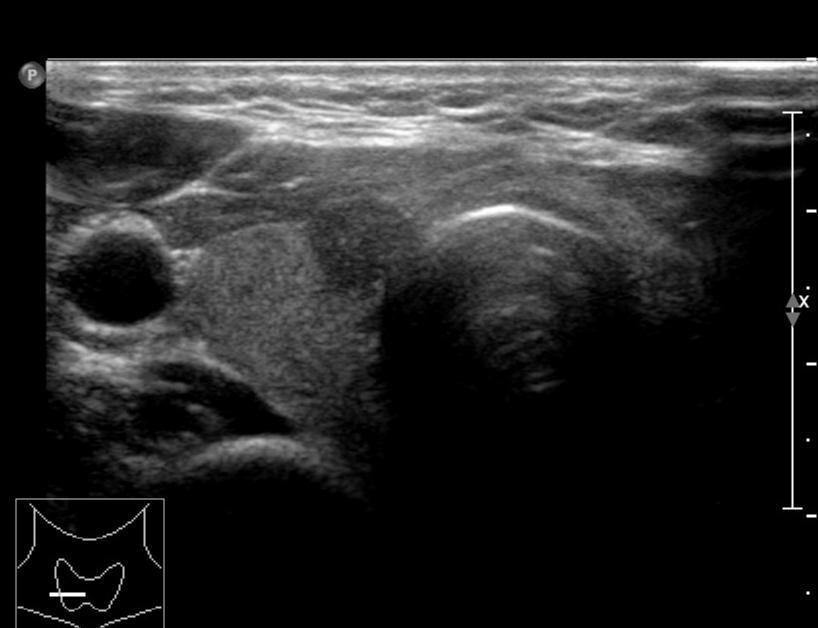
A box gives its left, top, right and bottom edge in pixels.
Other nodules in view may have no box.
B-mode ultrasound of the thyroid.
Biopsy result: malignant
Nodule: [303, 182, 415, 297]